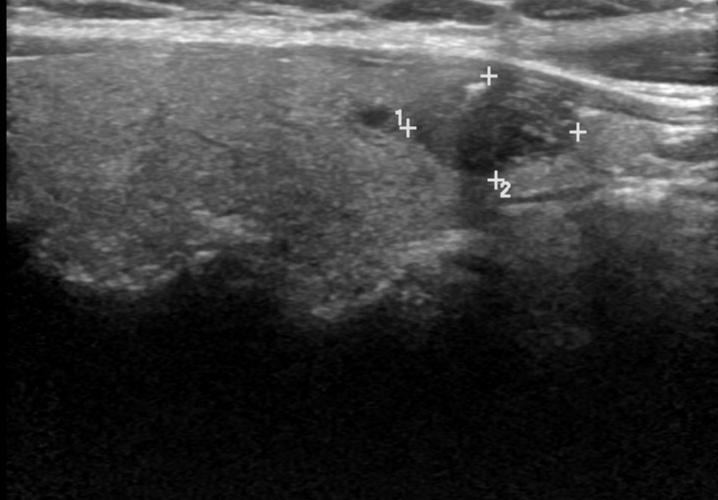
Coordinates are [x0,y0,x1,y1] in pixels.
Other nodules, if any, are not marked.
This is a B-mode ultrasound image of the thyroid gland.
{"nodules": [{"box": [411,75,572,180]}], "biopsy": "benign"}